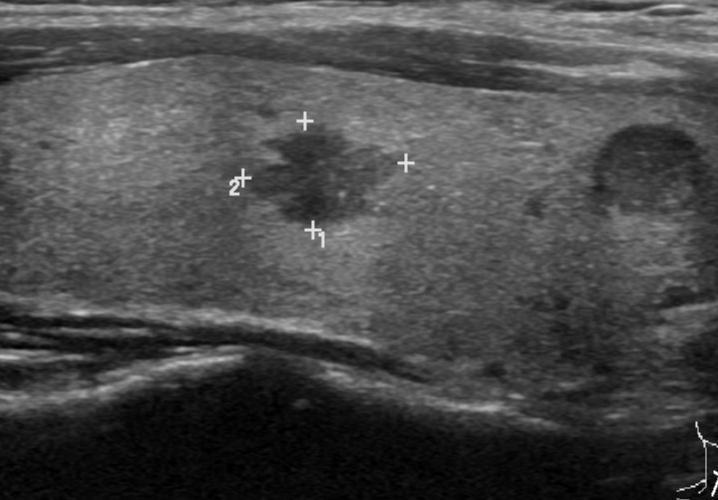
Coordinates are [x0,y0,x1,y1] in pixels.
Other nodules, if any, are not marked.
B-mode thyroid ultrasound.
biopsy: malignant
nodule box: [244,122,393,224]